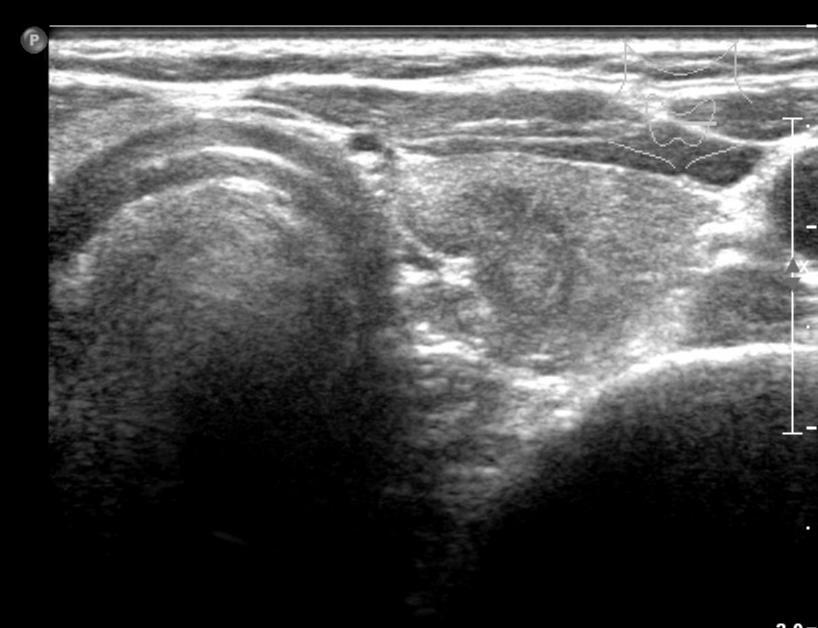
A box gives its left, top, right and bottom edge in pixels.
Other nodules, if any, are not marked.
Ultrasound of the thyroid gland, two-dimensional grey-scale view.
At [443, 173, 591, 338] there is a thyroid nodule that proved malignant on biopsy.